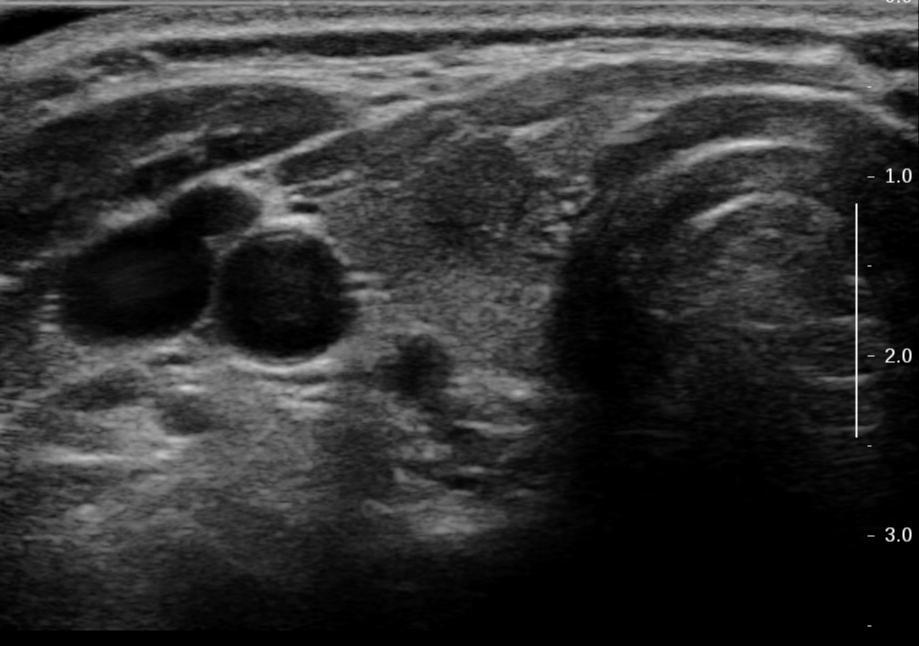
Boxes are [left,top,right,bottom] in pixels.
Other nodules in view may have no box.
Ultrasound of the thyroid gland, two-dimensional grey-scale view.
Finding: A nodule lies at [400,129,540,261].
Outcome: Malignant nodule.